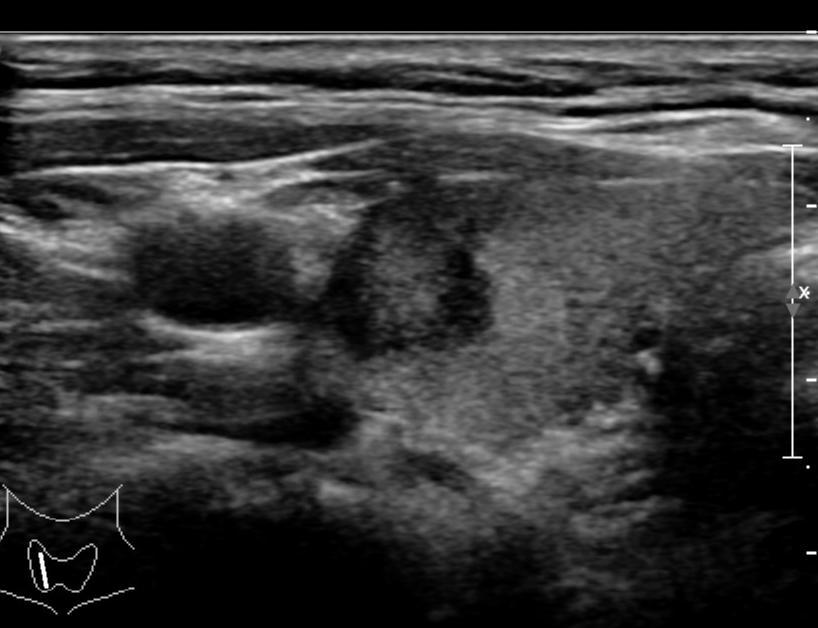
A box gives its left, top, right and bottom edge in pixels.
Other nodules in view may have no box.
Still image from a thyroid ultrasound examination.
Nodule: [313, 180, 514, 371]
Biopsy result: malignant